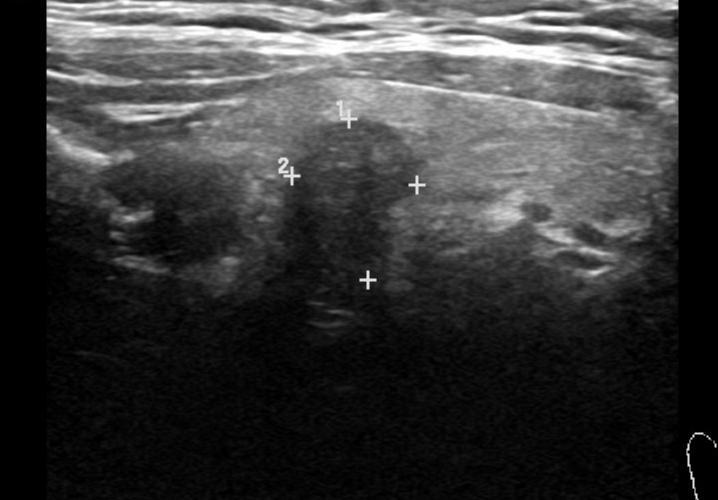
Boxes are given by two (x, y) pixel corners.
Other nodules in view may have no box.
Ultrasound of the thyroid gland, two-dimensional grey-scale view.
Malignant nodule (biopsy-confirmed): (281, 123)-(413, 276). Its width is about a fifth of the image's.